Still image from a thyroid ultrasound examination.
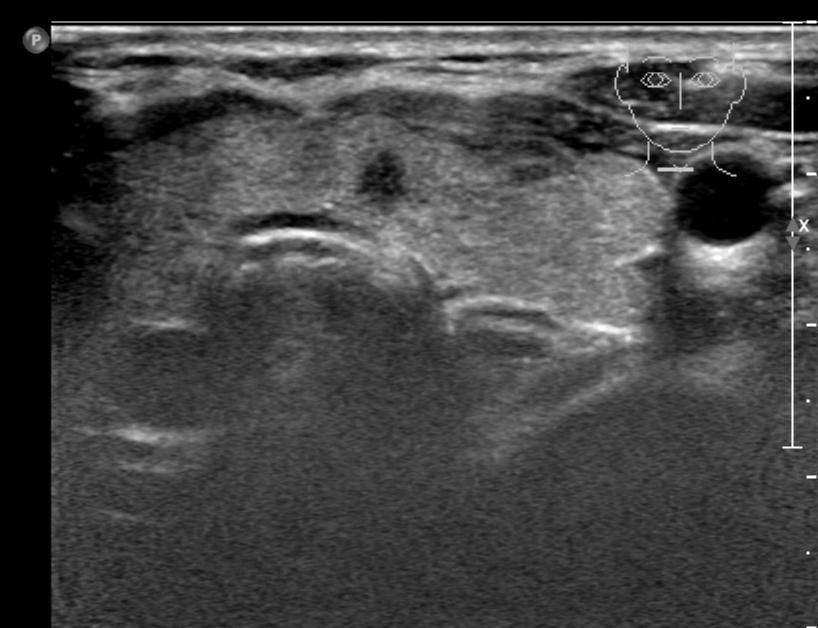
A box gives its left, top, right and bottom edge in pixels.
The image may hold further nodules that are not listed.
FINDINGS
The nodule is at [347, 136, 418, 217].
BIOPSY
Malignant.